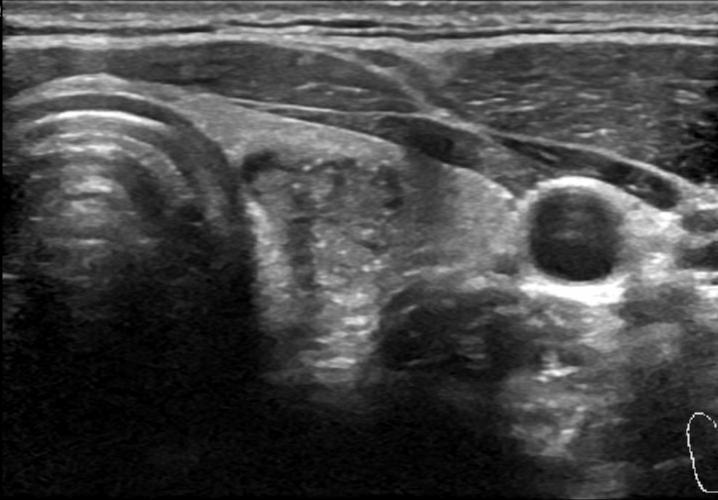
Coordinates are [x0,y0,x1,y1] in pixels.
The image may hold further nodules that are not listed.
Thyroid sonogram, B-mode.
The nodule is at [233,129,412,303]. It spans about a quarter of the image width. Biopsy showed it to be malignant.